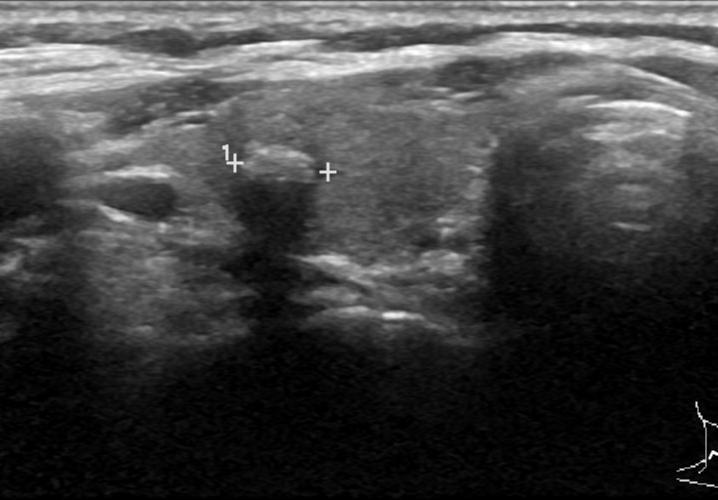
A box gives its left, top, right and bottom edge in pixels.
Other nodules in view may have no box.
B-mode ultrasound of the thyroid.
Thyroid nodule at [238, 140, 322, 190]. Malignant on biopsy.